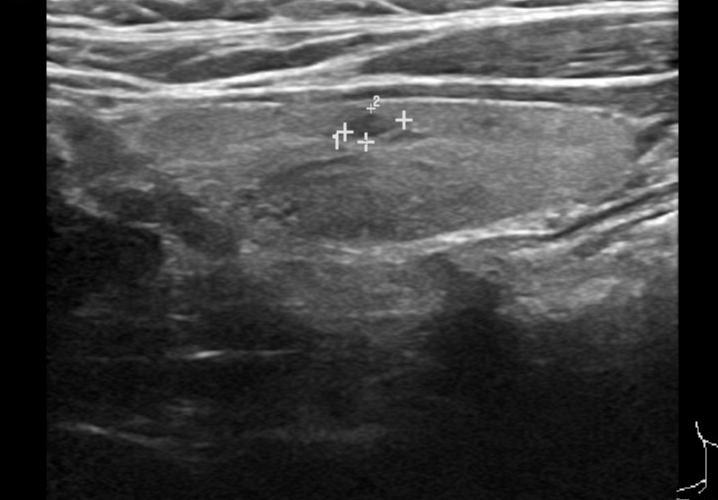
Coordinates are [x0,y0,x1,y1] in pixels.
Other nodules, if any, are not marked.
Thyroid sonogram, B-mode.
A thyroid nodule occupies [346,109,396,133]. It spans less than a tenth of the image width. Biopsy result: benign.